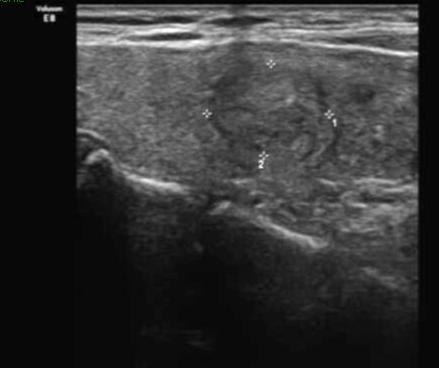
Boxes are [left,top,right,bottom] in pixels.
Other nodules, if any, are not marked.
B-mode ultrasound of the thyroid.
{"nodules": [{"box": [210,62,336,162]}], "biopsy": "benign"}